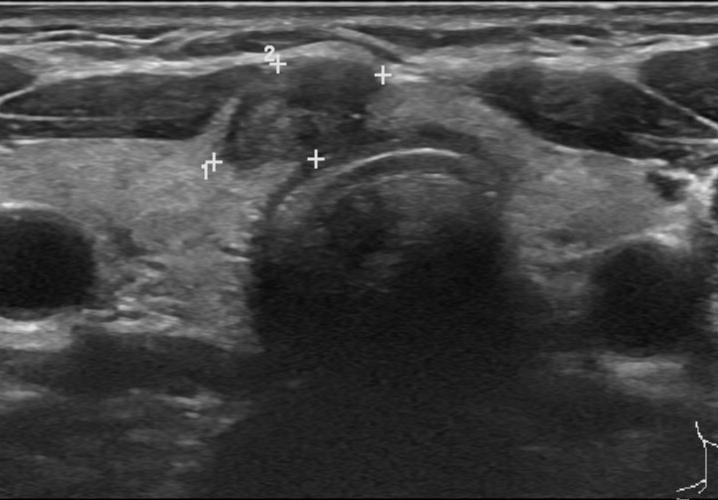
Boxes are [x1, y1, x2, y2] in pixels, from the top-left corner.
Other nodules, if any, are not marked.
Still image from a thyroid ultrasound examination.
{"nodules": [{"box": [221, 69, 389, 173]}], "biopsy": "malignant"}